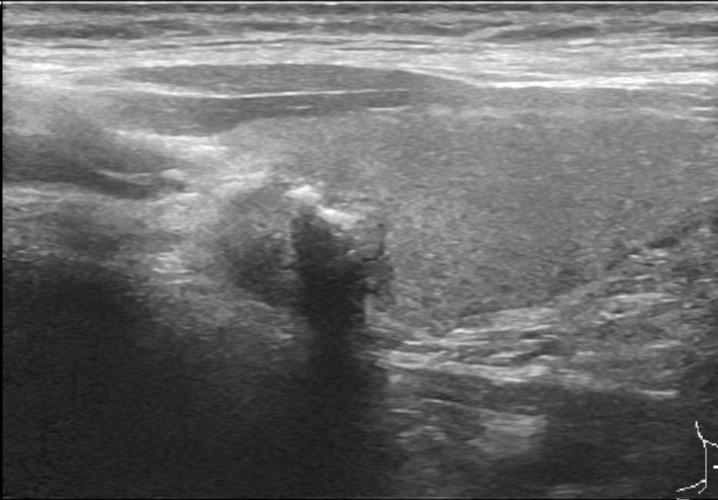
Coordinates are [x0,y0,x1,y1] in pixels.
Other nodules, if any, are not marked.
This is a B-mode ultrasound image of the thyroid gland.
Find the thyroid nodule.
The nodule is at [267,172,421,303].
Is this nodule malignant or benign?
Malignant.